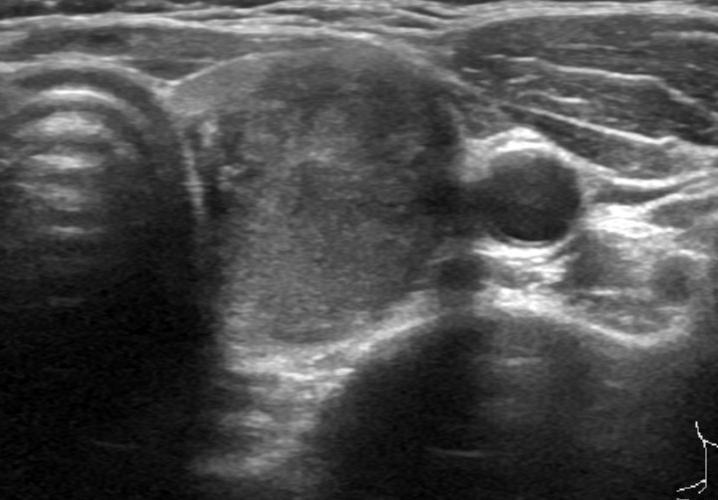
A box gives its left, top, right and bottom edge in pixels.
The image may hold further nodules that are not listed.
This is a B-mode ultrasound image of the thyroid gland.
A malignant thyroid nodule, confirmed by biopsy, at [184, 31, 468, 363]. It spans about two fifths of the image width.